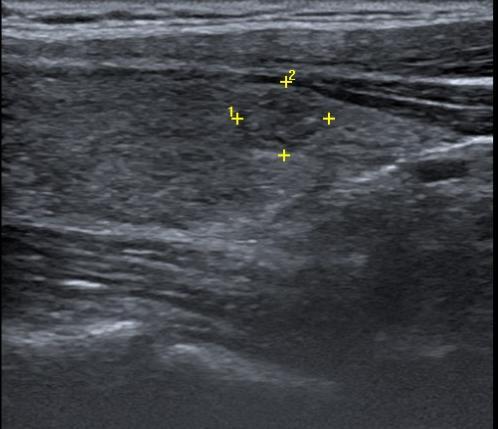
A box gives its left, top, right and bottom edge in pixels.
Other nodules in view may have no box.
B-mode ultrasound of the thyroid.
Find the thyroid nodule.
The nodule is at [238, 86, 322, 148].
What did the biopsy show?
Biopsy showed a benign nodule.